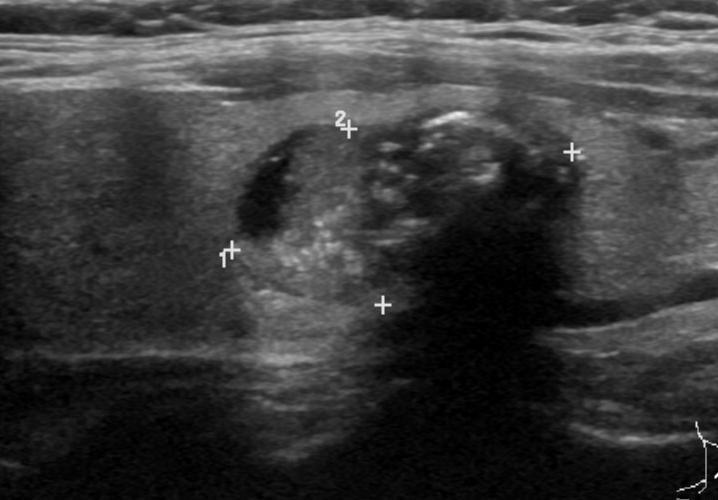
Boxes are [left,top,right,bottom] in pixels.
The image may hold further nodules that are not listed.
Ultrasound of the thyroid gland, two-dimensional grey-scale view.
{"nodules": [{"box": [229,106,565,314]}], "biopsy": "malignant"}